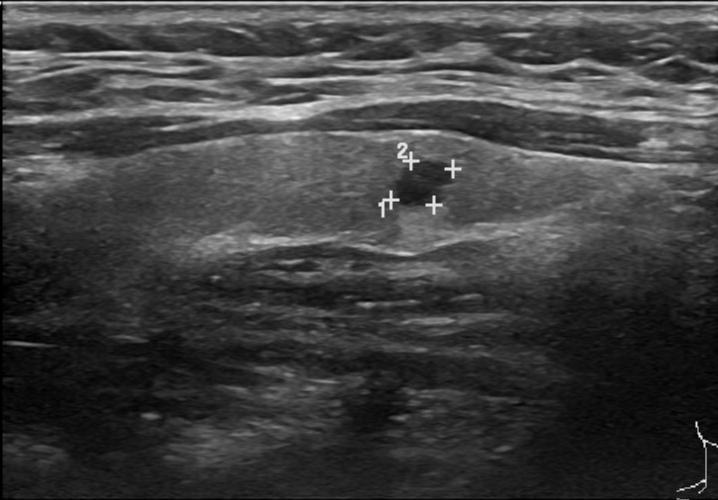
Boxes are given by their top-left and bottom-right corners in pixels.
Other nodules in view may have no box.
Ultrasound of the thyroid gland, two-dimensional grey-scale view.
The nodule is at (383,153) to (454,211). Biopsy showed it to be benign.